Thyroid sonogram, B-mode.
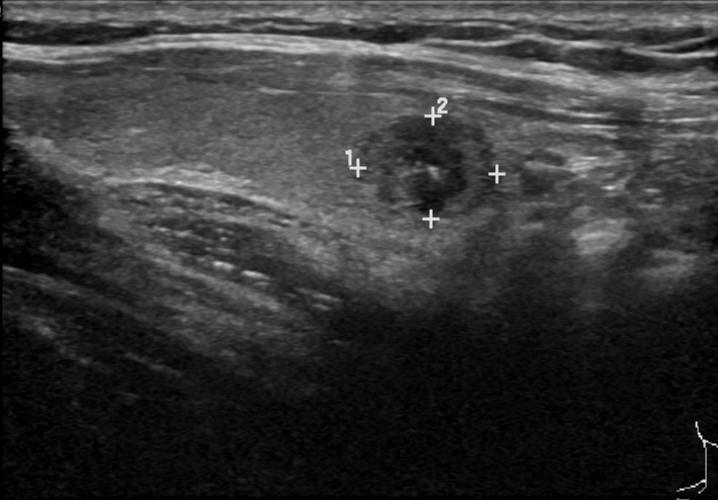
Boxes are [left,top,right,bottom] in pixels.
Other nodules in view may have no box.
{"nodules": [{"box": [358,115,493,218]}], "biopsy": "malignant"}